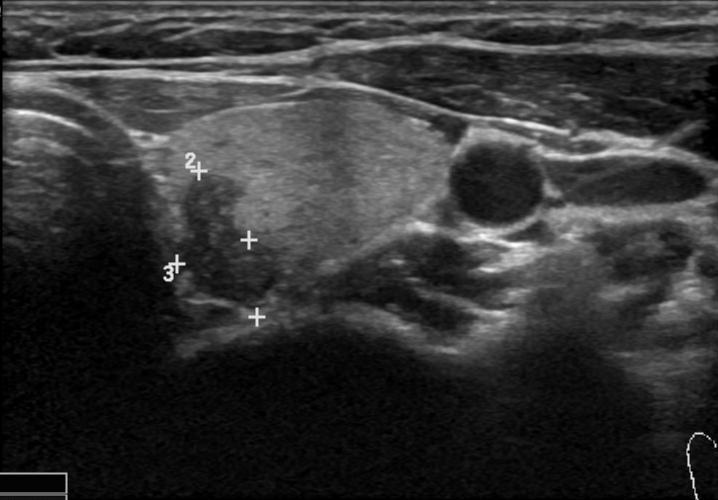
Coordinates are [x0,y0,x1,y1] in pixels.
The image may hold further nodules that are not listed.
Grey-scale thyroid ultrasound image.
A malignant thyroid nodule, confirmed by biopsy, at [169,170,279,313]. It spans about a sixth of the image width.